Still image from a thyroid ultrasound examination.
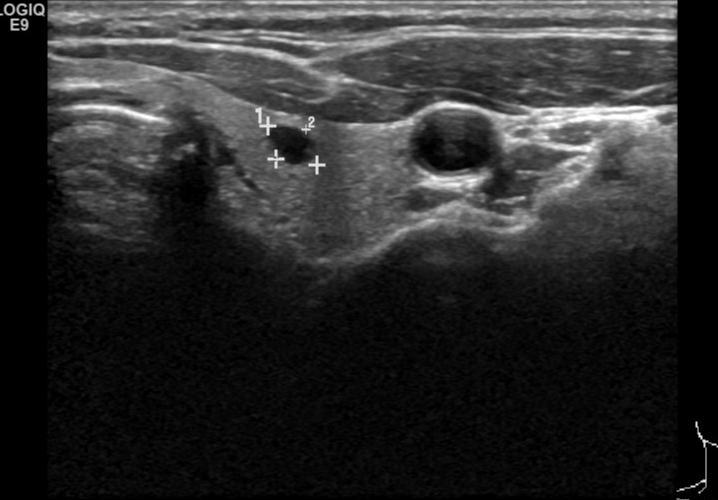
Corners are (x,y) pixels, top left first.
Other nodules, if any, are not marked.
Thyroid nodule at (264,121) to (320,167). Its width is under a tenth of the image's. Biopsy result: benign.